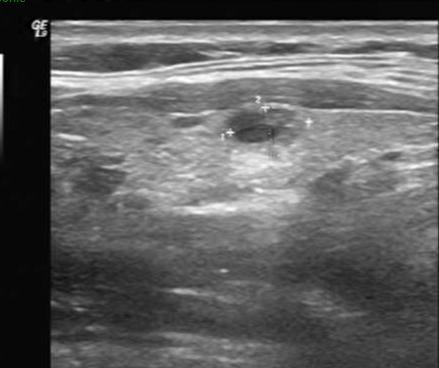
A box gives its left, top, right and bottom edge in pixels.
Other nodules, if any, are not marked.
Still image from a thyroid ultrasound examination.
Pathology: benign
Location: [226, 104, 295, 147]